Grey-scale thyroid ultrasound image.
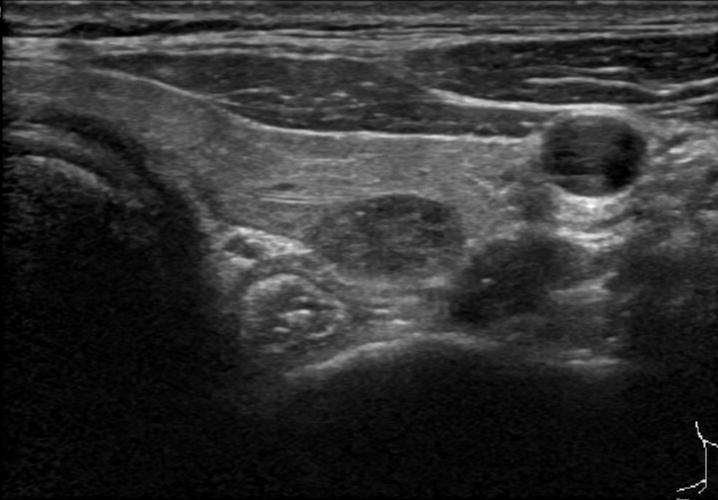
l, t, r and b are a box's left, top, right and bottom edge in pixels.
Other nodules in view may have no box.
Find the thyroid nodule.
At (l=303, t=186, r=464, b=284).
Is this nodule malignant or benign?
It was benign on biopsy.